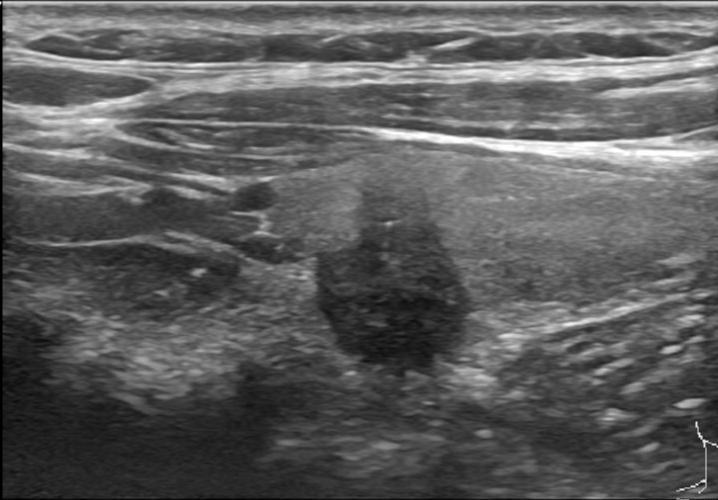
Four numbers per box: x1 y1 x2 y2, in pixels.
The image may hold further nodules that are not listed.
Ultrasound of the thyroid gland, two-dimensional grey-scale view.
There is a thyroid nodule at (312 176 478 385). Its width is about a quarter of the image's. The biopsy-confirmed diagnosis is malignant.